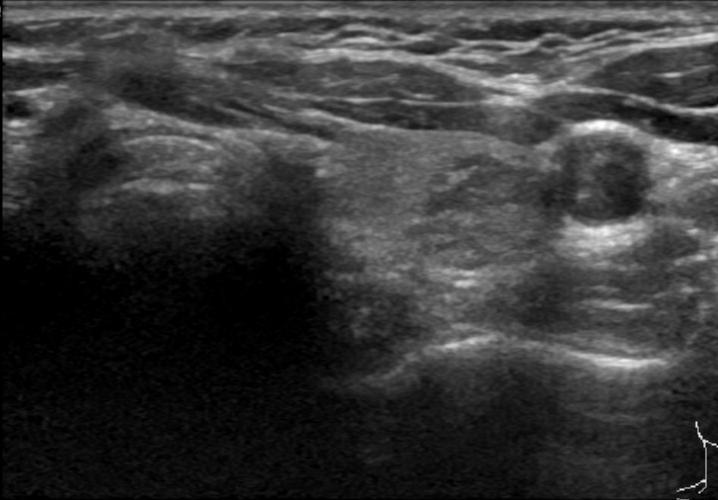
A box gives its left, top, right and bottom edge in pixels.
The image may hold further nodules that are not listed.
Ultrasound of the thyroid gland, two-dimensional grey-scale view.
Nodule: [405, 141, 561, 274]
Biopsy result: malignant